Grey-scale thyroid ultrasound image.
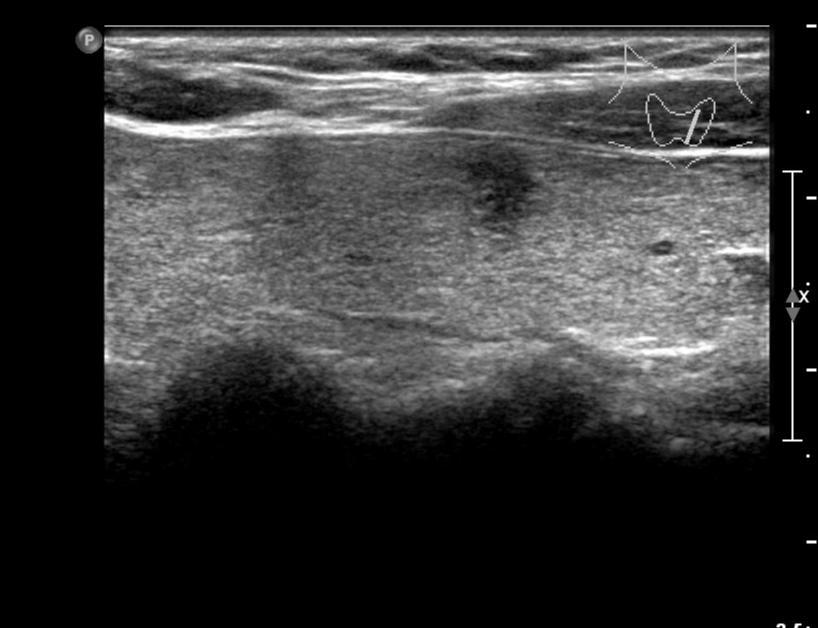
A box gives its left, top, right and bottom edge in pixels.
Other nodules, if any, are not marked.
A nodule lies at [449, 133, 539, 223]. Biopsy showed it to be malignant.